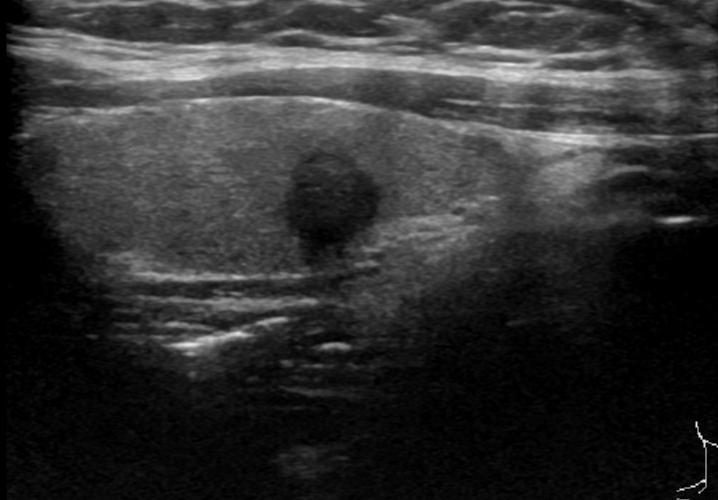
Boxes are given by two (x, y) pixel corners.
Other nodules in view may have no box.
Thyroid sonogram, B-mode.
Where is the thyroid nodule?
At (277, 138)-(396, 280).
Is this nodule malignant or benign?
Biopsy showed a malignant nodule.